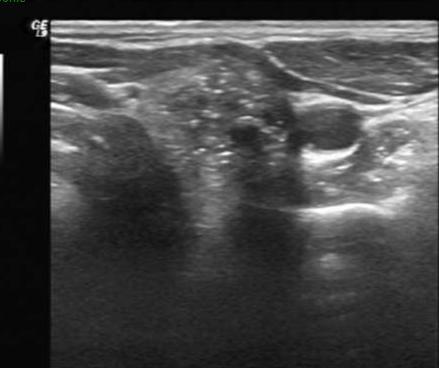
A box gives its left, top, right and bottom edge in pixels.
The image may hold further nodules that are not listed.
B-mode thyroid ultrasound.
Thyroid nodule at [161, 56, 284, 166]. Biopsy confirmed a malignant nodule.